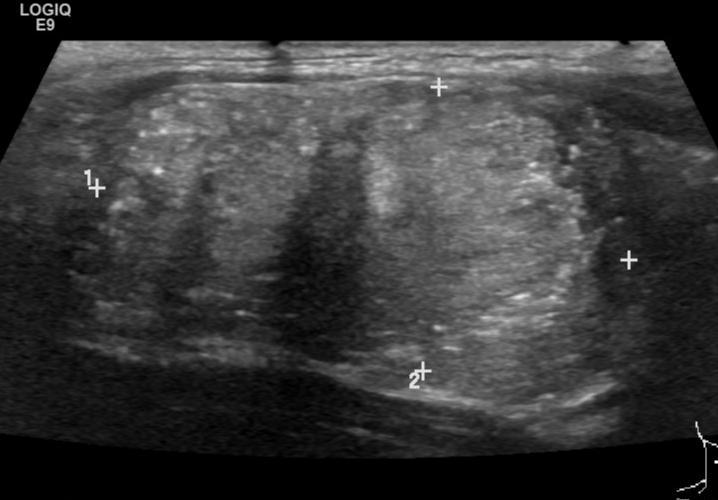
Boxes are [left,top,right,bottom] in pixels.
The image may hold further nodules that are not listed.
Neck ultrasound showing the thyroid, grey scale.
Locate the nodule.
At [103,66,619,361].
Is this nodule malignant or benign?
It was malignant on biopsy.